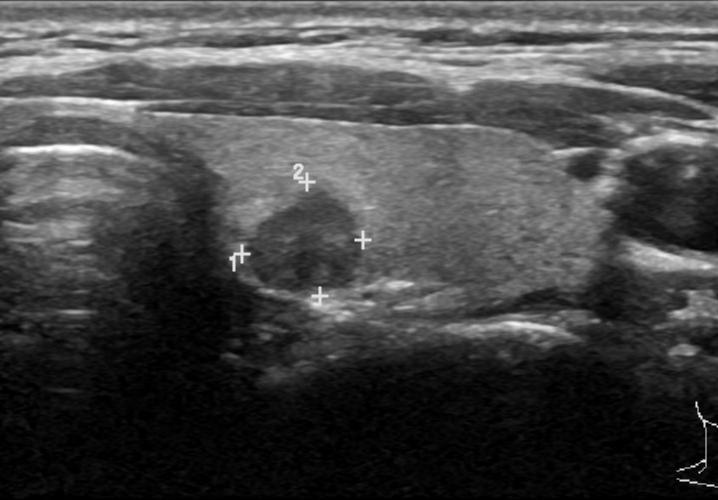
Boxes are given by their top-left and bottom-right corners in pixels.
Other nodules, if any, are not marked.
B-mode thyroid ultrasound.
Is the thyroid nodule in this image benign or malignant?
Biopsy showed a malignant nodule.
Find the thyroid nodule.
At (240,185) to (362,296).